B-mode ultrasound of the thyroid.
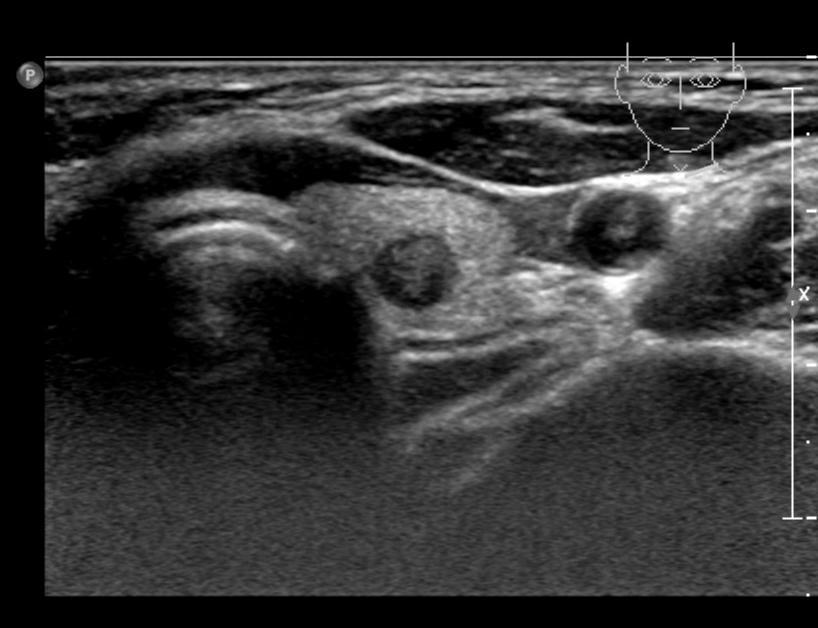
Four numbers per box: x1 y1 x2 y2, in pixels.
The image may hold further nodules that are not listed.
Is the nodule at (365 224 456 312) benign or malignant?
Malignant on biopsy.